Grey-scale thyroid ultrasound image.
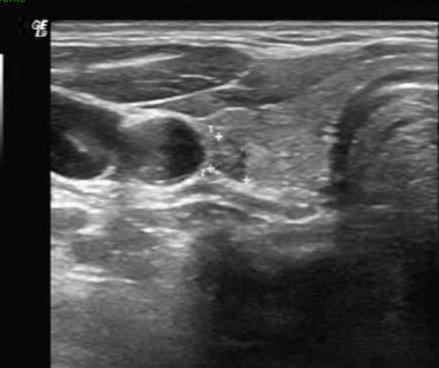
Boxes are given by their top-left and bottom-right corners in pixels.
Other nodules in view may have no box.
Malignant nodule (biopsy-confirmed): (203,130) to (251,191).